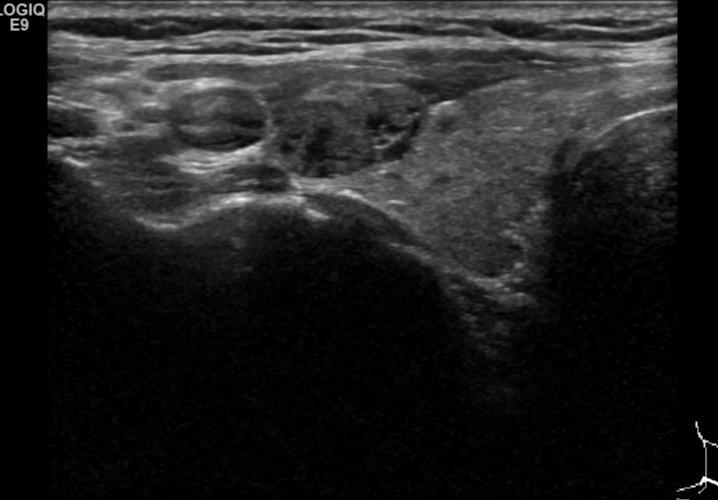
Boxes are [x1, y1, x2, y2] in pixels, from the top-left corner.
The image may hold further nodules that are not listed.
B-mode thyroid ultrasound.
The nodule is at [268, 73, 437, 182]. It was benign on biopsy.